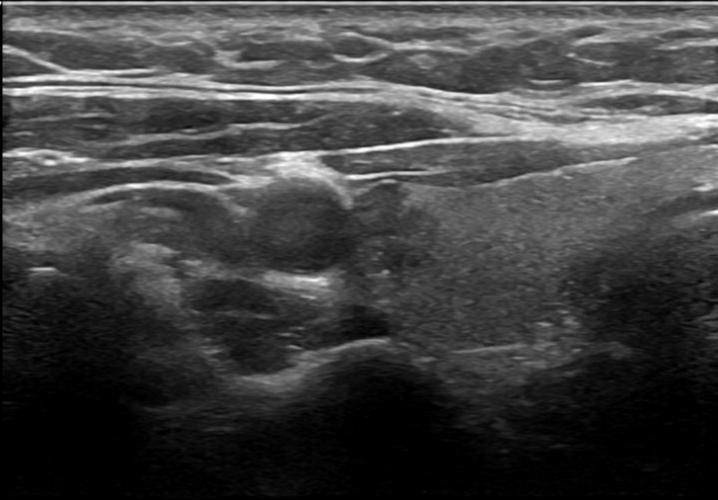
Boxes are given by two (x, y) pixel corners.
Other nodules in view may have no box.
This is a B-mode ultrasound image of the thyroid gland.
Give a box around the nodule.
The nodule is at (344, 170)-(442, 310).
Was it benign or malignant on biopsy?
Malignant.